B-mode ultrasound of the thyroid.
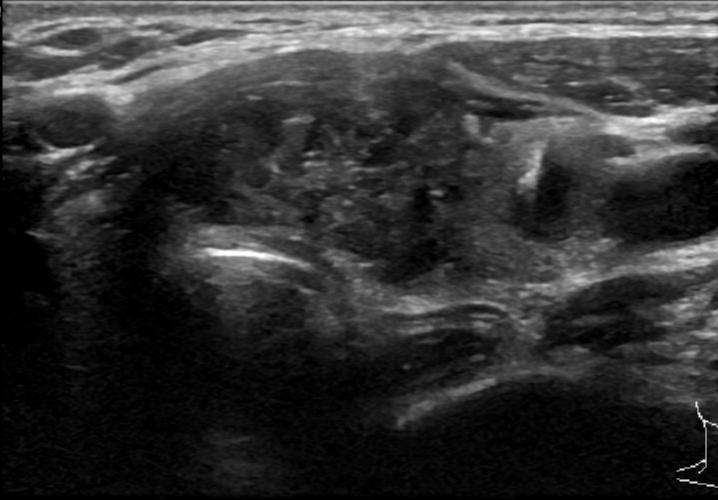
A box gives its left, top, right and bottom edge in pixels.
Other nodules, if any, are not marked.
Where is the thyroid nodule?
At [154, 74, 473, 291].
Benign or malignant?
Malignant on biopsy.